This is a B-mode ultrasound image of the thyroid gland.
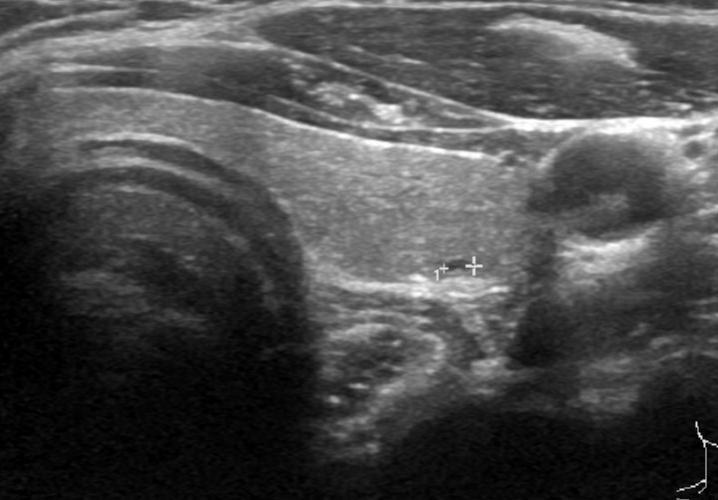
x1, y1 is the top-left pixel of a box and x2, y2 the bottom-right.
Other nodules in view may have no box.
nodule box: (x1=443 y1=252 x2=466 y2=285)
biopsy: benign